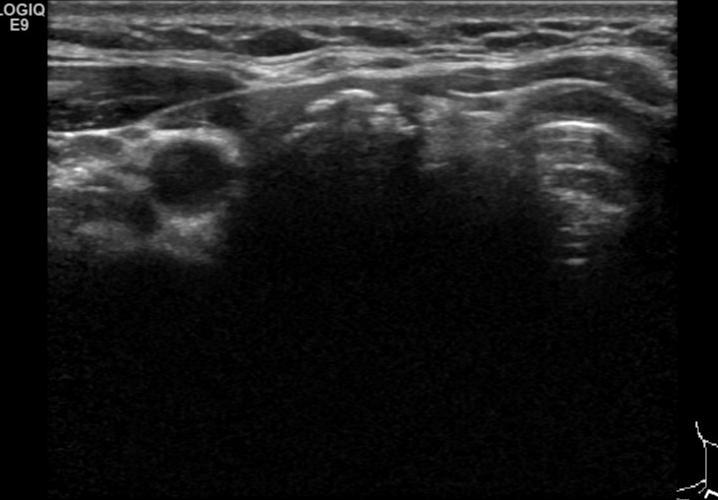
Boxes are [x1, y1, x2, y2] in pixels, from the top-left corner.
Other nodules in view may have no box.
Neck ultrasound showing the thyroid, grey scale.
nodule box: [249, 85, 434, 199]
biopsy: malignant